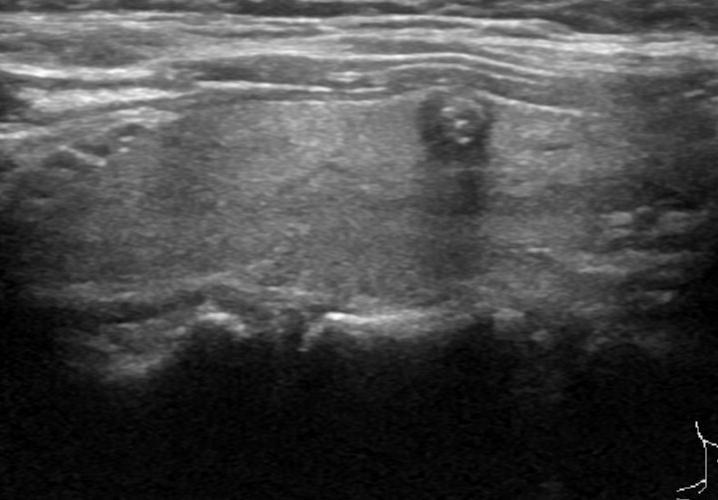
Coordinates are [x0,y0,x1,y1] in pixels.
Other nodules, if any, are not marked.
Grey-scale thyroid ultrasound image.
Findings: Thyroid nodule at [409,85,502,164].
Pathology: Malignant.